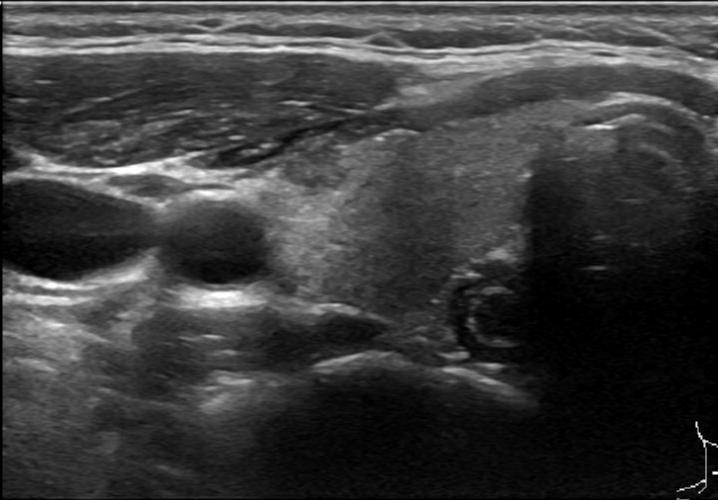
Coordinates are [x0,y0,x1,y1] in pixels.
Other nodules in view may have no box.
Still image from a thyroid ultrasound examination.
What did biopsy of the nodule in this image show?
Malignant.
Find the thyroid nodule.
[277,133,348,194]